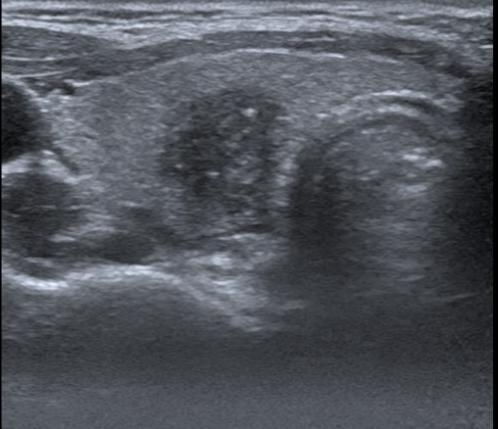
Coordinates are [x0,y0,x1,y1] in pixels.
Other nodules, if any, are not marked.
B-mode ultrasound of the thyroid.
The nodule is at [159,68,288,241]. It was malignant on biopsy.